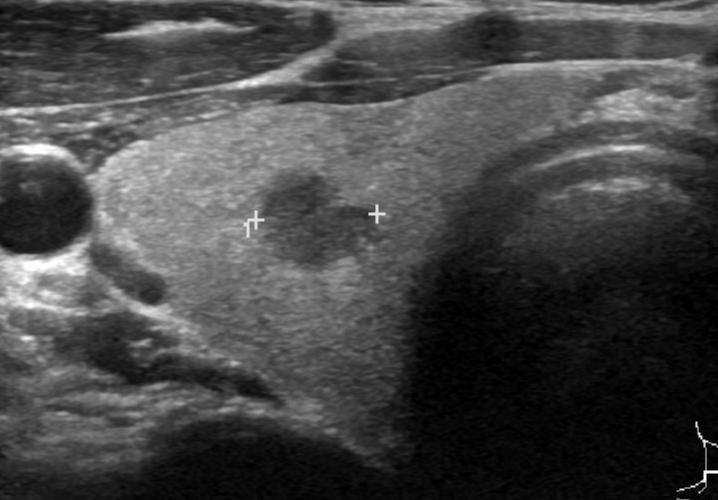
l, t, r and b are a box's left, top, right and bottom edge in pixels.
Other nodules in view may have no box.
Ultrasound of the thyroid gland, two-dimensional grey-scale view.
A thyroid nodule is seen at (l=255, t=163, r=376, b=272). It spans about a sixth of the image width. Biopsy showed it to be malignant.